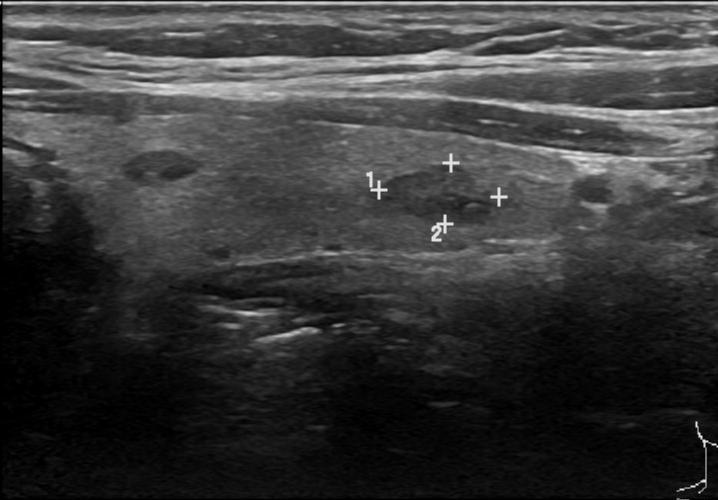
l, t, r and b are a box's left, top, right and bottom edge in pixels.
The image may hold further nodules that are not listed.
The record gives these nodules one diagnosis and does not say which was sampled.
B-mode thyroid ultrasound.
Two nodules are marked, from left to right: (l=117, t=139, r=206, b=187); (l=383, t=165, r=504, b=231). The diagnosis recorded for this image is benign.